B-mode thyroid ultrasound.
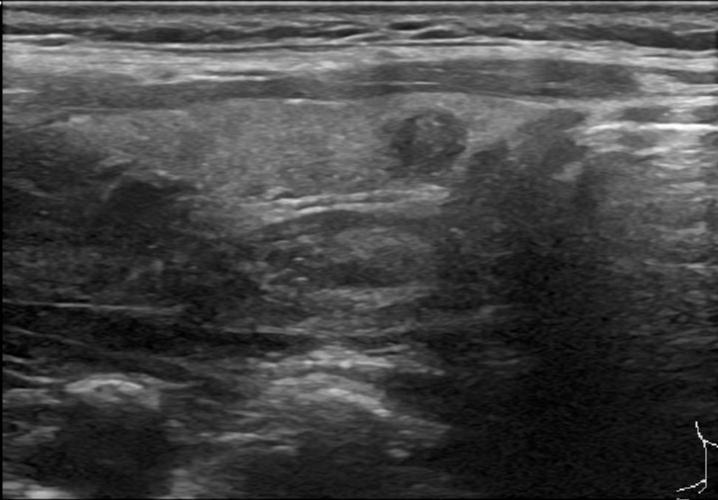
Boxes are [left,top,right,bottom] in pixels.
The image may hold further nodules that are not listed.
{"nodules": [{"box": [384,99,472,187]}], "biopsy": "malignant"}